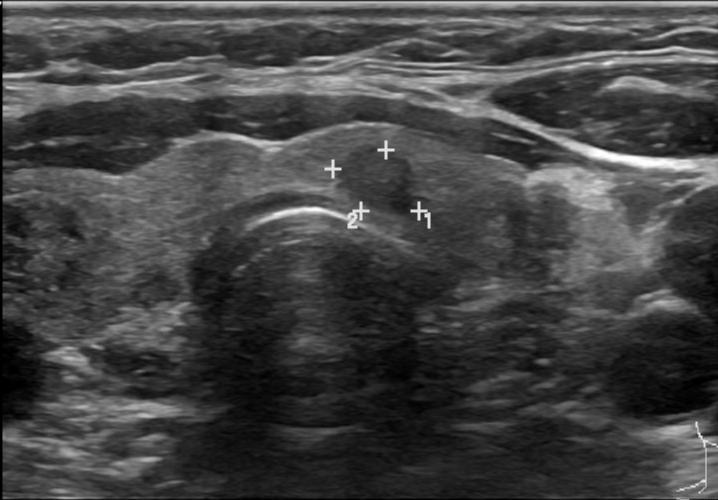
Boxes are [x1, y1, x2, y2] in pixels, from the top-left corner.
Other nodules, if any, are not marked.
Still image from a thyroid ultrasound examination.
A malignant thyroid nodule, confirmed by biopsy, at [338, 143, 414, 214]. Its width is about a tenth of the image's.